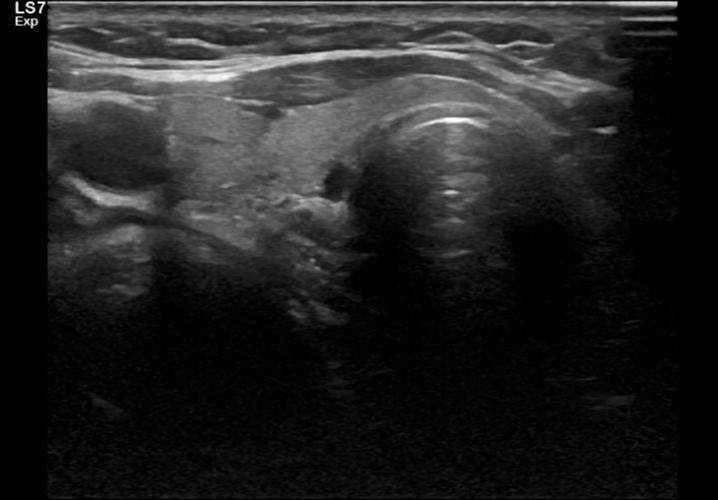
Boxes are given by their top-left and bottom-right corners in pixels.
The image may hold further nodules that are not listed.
Neck ultrasound showing the thyroid, grey scale.
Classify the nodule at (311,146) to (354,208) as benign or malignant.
Malignant on biopsy.